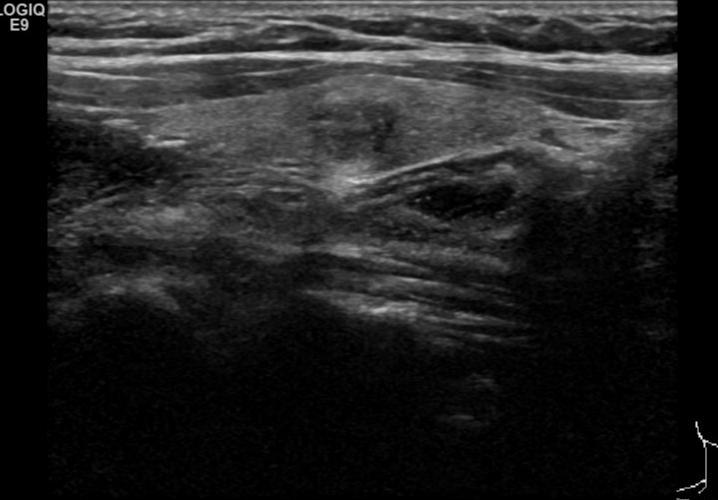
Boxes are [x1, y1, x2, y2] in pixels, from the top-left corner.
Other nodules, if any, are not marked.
B-mode thyroid ultrasound.
Location: [297, 87, 401, 166]
Pathology: malignant